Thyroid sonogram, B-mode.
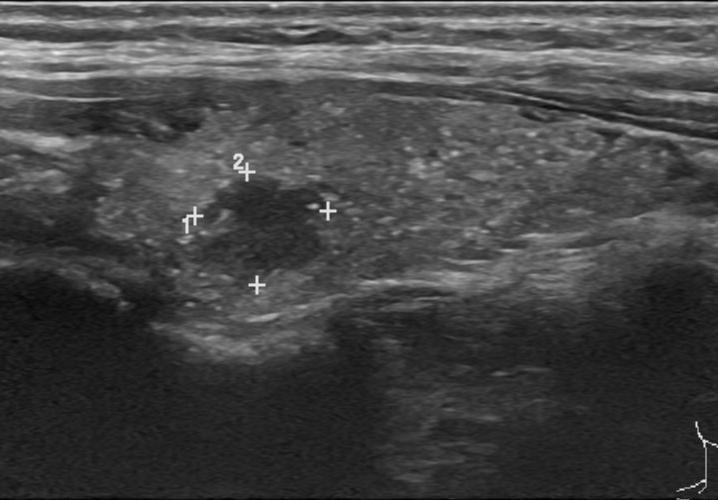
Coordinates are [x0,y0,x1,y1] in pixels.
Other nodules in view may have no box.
There is a thyroid nodule at [189,179,326,284]. Biopsy showed it to be malignant.